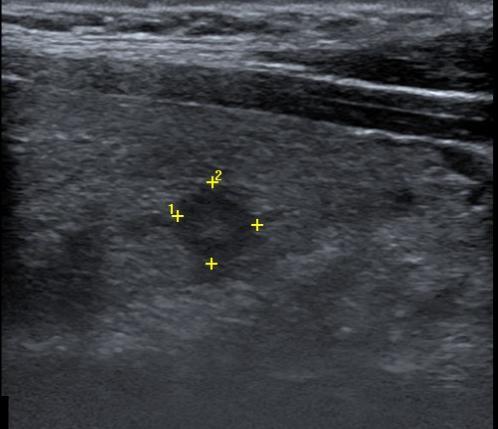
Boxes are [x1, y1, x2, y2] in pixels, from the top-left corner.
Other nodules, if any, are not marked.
Ultrasound of the thyroid gland, two-dimensional grey-scale view.
Location: [168, 180, 251, 259]
Pathology: malignant